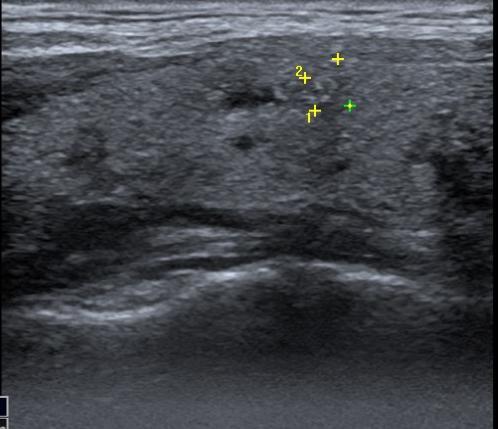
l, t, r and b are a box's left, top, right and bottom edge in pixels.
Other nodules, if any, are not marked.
B-mode ultrasound of the thyroid.
Findings: A thyroid nodule is seen at (l=311, t=68, r=342, b=103).
Pathology: Benign.